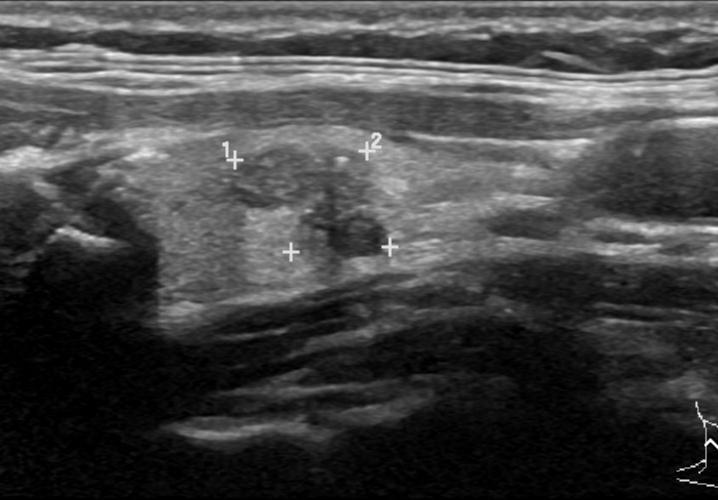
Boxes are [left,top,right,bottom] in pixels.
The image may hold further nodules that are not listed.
Still image from a thyroid ultrasound examination.
There is a thyroid nodule at [231,136,385,263]. It was malignant on biopsy.